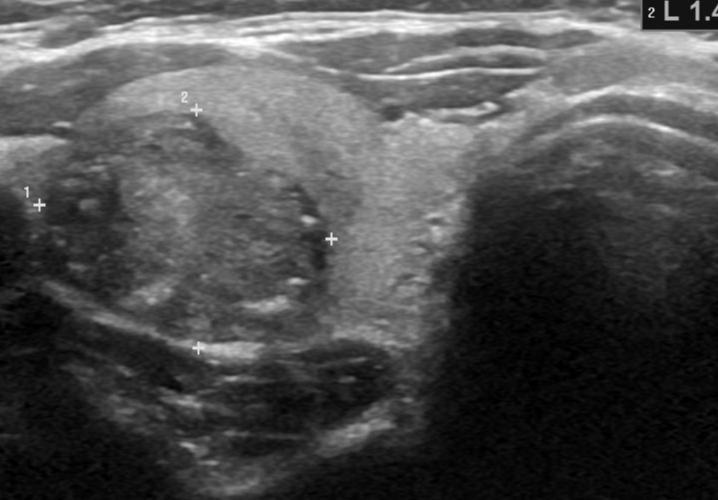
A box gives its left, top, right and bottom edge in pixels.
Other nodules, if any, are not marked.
This is a B-mode ultrasound image of the thyroid gland.
A malignant thyroid nodule, confirmed by biopsy, at [29, 116, 338, 349].